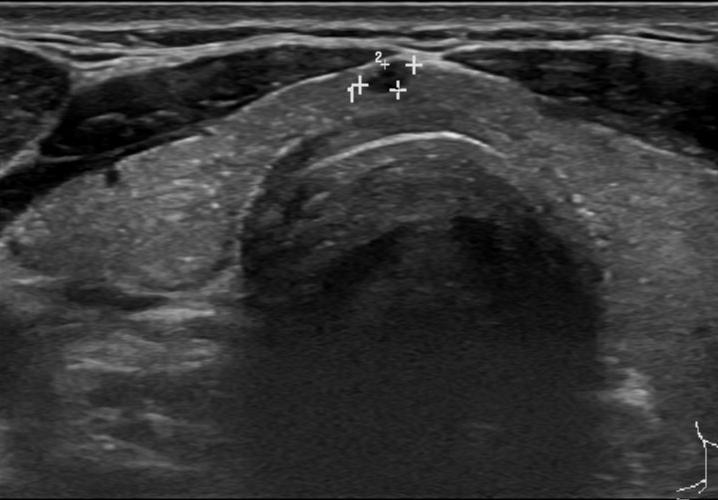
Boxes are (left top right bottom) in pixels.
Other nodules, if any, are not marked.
B-mode thyroid ultrasound.
A nodule lies at (366 63 405 90). Biopsy confirmed a benign nodule.